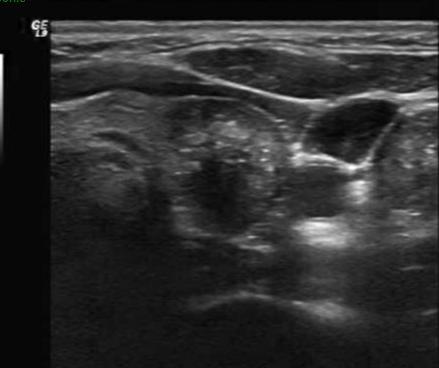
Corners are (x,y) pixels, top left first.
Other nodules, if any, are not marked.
Grey-scale thyroid ultrasound image.
A malignant thyroid nodule, confirmed by biopsy, at (158,97) to (290,246).